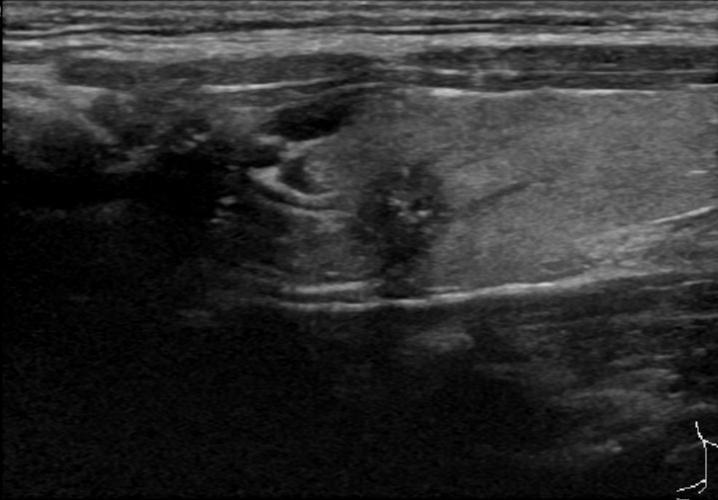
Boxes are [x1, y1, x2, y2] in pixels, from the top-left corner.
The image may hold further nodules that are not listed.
Thyroid sonogram, B-mode.
Thyroid nodule at [345, 159, 453, 274]. It was malignant on biopsy.